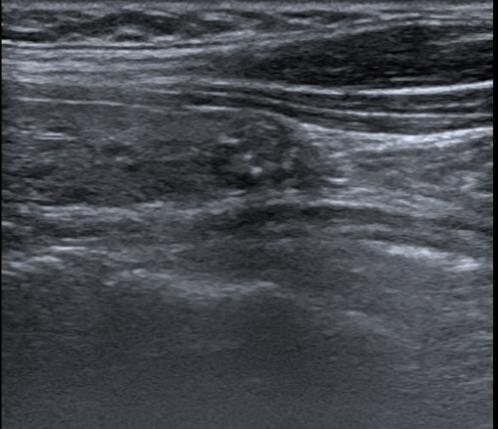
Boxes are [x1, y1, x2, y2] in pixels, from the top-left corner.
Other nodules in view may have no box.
Grey-scale thyroid ultrasound image.
biopsy: malignant
nodule box: [209, 106, 298, 184]